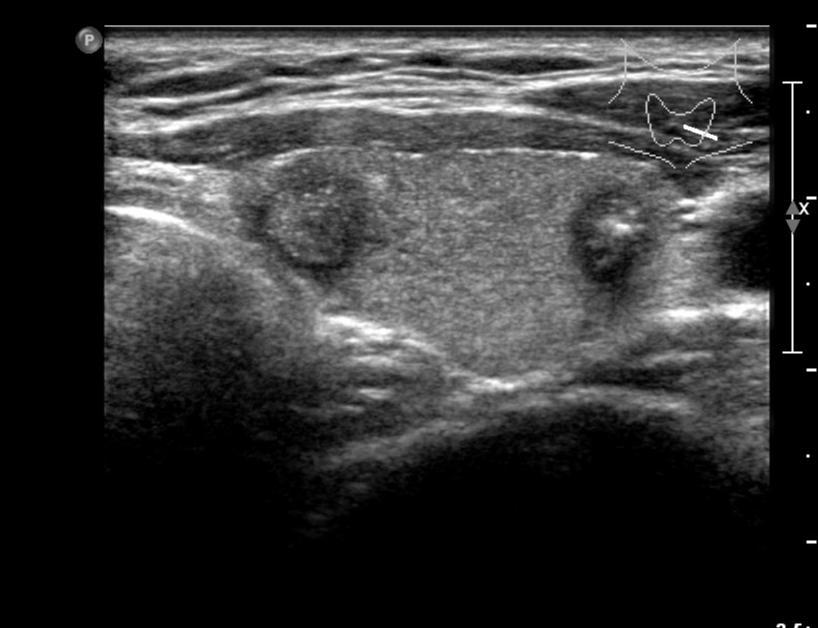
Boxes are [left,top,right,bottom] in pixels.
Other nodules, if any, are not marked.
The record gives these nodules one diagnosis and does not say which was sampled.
B-mode thyroid ultrasound.
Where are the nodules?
Two nodules, left to right: [249,164,374,282]; [557,171,659,289].
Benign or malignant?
Recorded diagnosis for the nodules together: malignant.